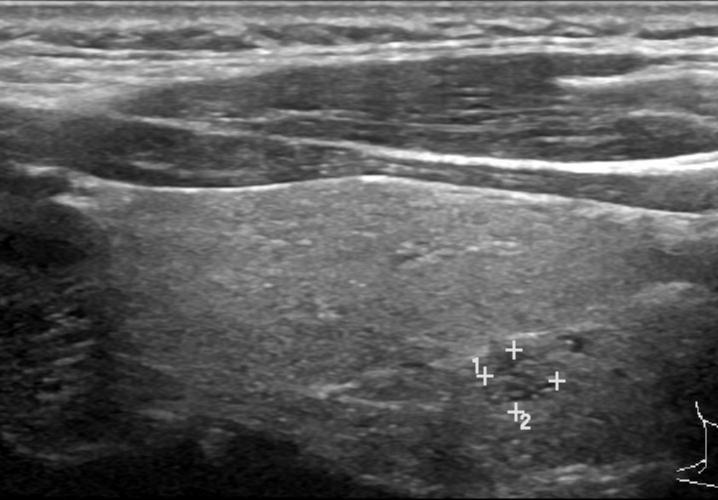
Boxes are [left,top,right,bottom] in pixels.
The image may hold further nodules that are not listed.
B-mode ultrasound of the thyroid.
{"nodules": [{"box": [486,349,551,408]}], "biopsy": "benign"}